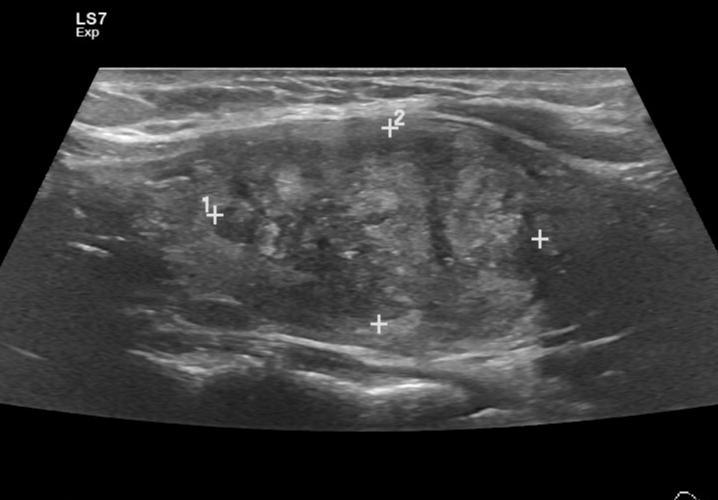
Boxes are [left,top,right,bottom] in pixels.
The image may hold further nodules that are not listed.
Grey-scale thyroid ultrasound image.
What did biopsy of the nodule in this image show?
Malignant.
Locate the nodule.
The nodule is at [212,129,537,315].